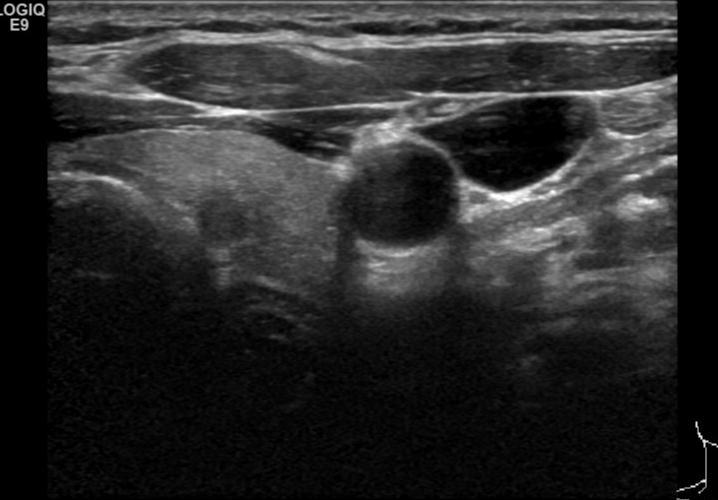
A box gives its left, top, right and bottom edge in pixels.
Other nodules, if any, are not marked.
Thyroid sonogram, B-mode.
{"nodules": [{"box": [187, 175, 256, 258]}], "biopsy": "malignant"}